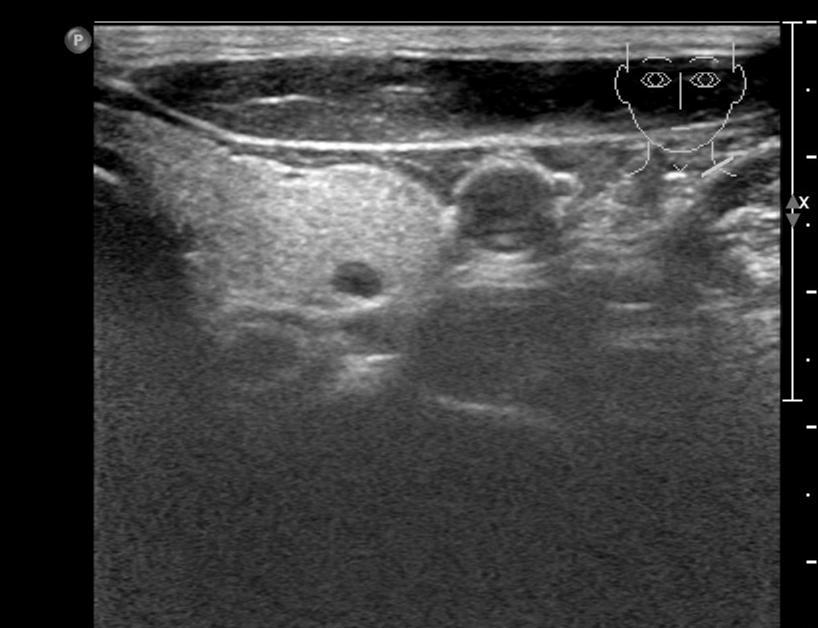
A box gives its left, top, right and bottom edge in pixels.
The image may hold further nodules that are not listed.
B-mode ultrasound of the thyroid.
A thyroid nodule is seen at [324, 252, 388, 303]. Its width is under a tenth of the image's. The biopsy-confirmed diagnosis is benign.